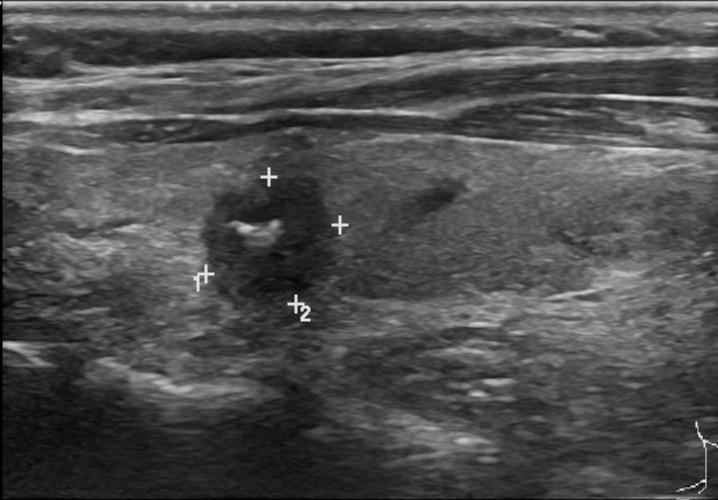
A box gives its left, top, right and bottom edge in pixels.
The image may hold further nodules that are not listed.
B-mode ultrasound of the thyroid.
A thyroid nodule is seen at [200, 174, 332, 310]. Biopsy confirmed a malignant nodule.